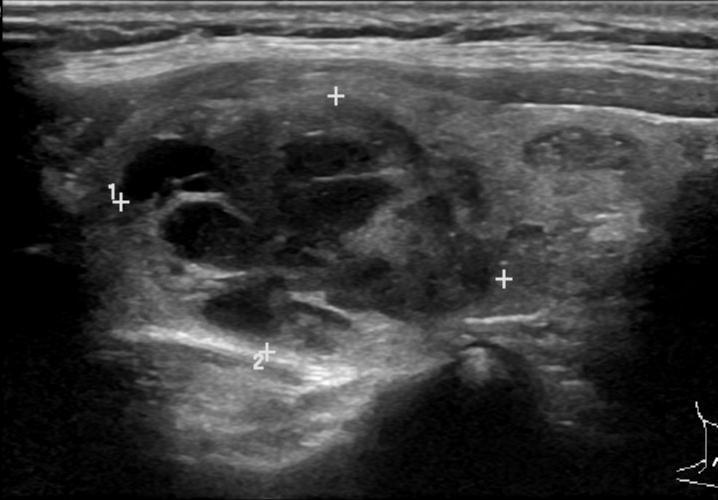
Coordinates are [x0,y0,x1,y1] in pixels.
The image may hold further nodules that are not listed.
Thyroid sonogram, B-mode.
There is a thyroid nodule at [122,94,492,341]. Biopsy result: malignant.